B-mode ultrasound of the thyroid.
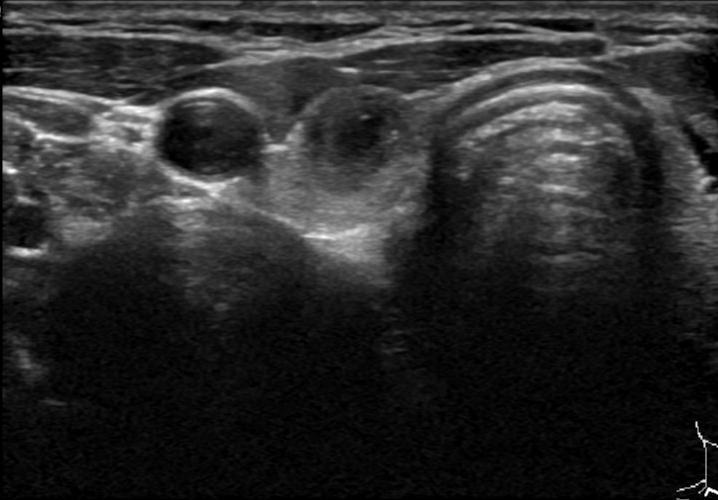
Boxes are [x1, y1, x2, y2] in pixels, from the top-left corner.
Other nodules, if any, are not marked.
Thyroid nodule at [292, 77, 428, 195]. Its width is about a fifth of the image's. Biopsy result: malignant.